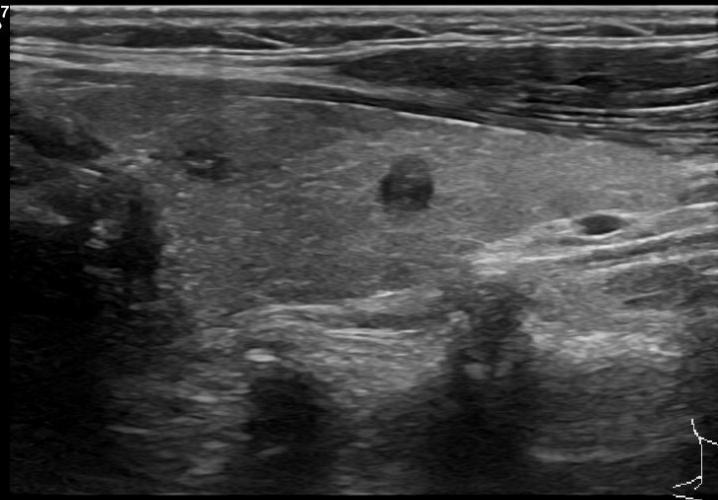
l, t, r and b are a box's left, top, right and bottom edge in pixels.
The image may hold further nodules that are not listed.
Neck ultrasound showing the thyroid, grey scale.
A nodule lies at (l=367, t=138, r=444, b=224). Biopsy confirmed a malignant nodule.